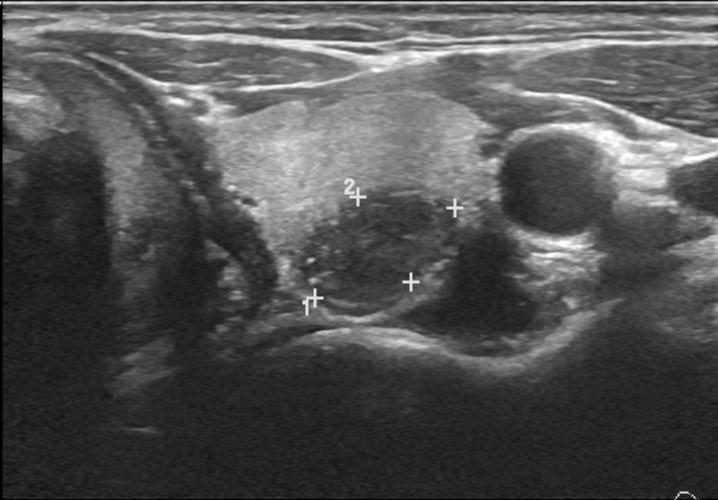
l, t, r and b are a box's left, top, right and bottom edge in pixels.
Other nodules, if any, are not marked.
B-mode thyroid ultrasound.
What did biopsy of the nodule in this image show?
It was malignant on biopsy.
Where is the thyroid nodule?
The nodule is at (l=303, t=183, r=469, b=317).